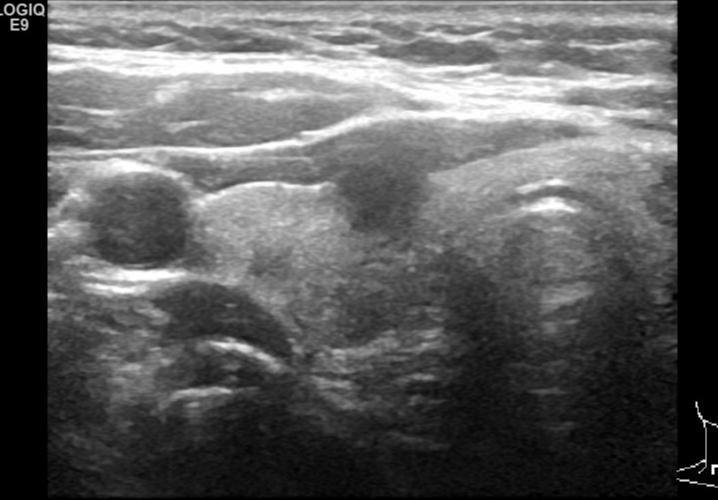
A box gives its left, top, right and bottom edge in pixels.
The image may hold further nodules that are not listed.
Grey-scale thyroid ultrasound image.
{"nodules": [{"box": [322, 143, 437, 241]}], "biopsy": "malignant"}